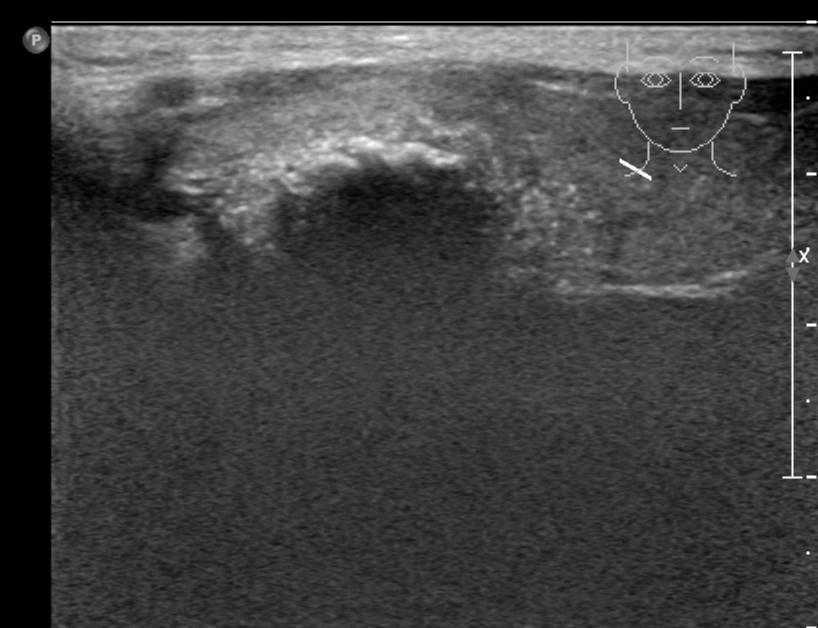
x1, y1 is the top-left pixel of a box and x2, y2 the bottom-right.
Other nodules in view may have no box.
Grey-scale thyroid ultrasound image.
Finding: The nodule is at (x1=227 y1=99 x2=569 y2=290).
Outcome: Malignant.